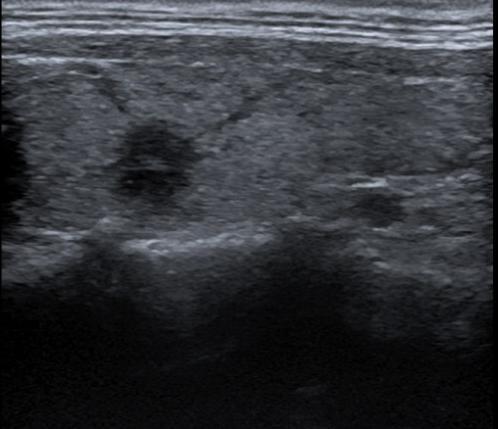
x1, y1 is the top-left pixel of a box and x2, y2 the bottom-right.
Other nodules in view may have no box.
Grey-scale thyroid ultrasound image.
There is a thyroid nodule at (x1=99 y1=110 x2=204 y2=217). It was malignant on biopsy.